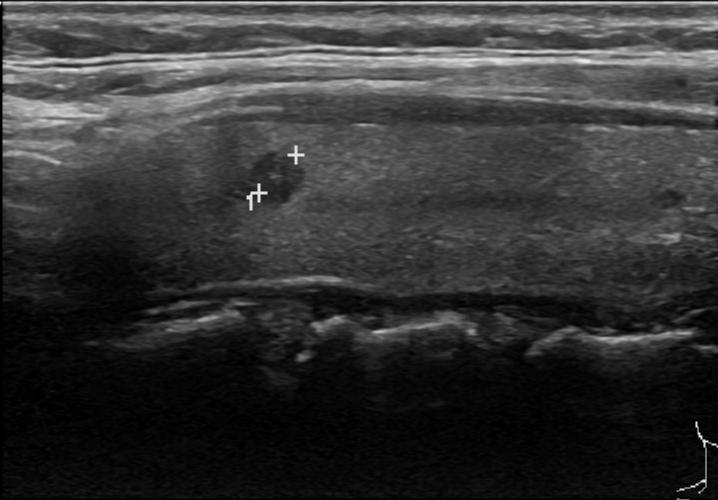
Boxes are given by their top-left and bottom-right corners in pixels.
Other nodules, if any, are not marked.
Grey-scale thyroid ultrasound image.
nodule box: (247,142) to (309,214)
biopsy: malignant